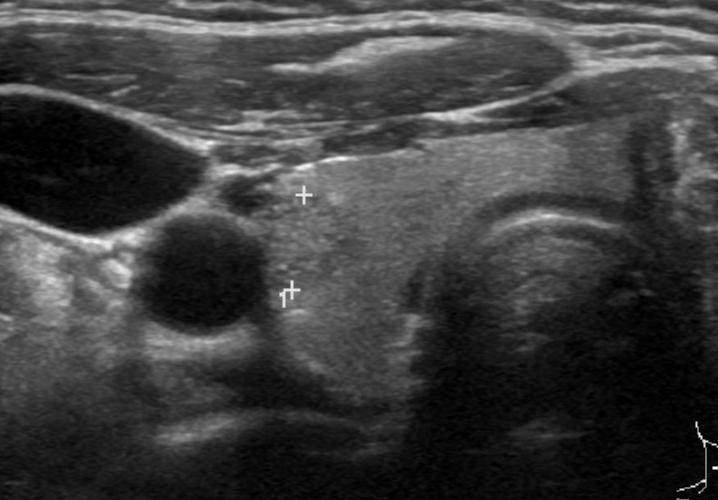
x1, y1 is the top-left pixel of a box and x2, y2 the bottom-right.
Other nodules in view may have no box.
B-mode thyroid ultrasound.
Findings: Thyroid nodule at (x1=265 y1=195 x2=358 y2=296).
Pathology: Benign.